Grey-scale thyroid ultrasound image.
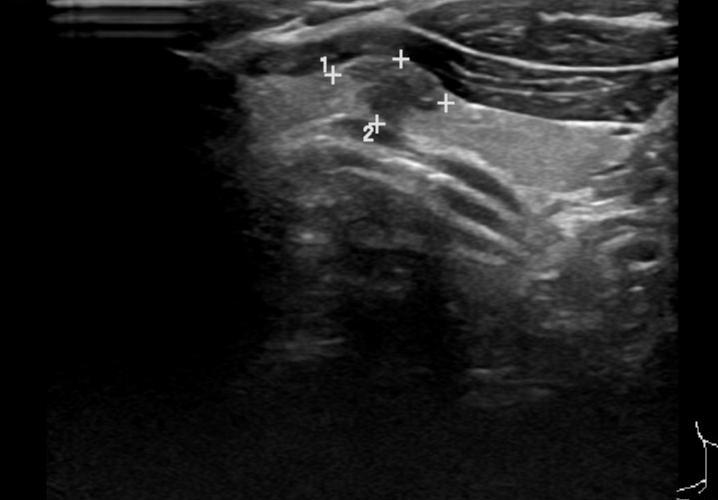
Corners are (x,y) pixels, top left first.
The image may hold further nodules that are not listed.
Ultrasound: The nodule is at (336,54) to (445,122). Its width is about a sixth of the image's.
Biopsy: Malignant.